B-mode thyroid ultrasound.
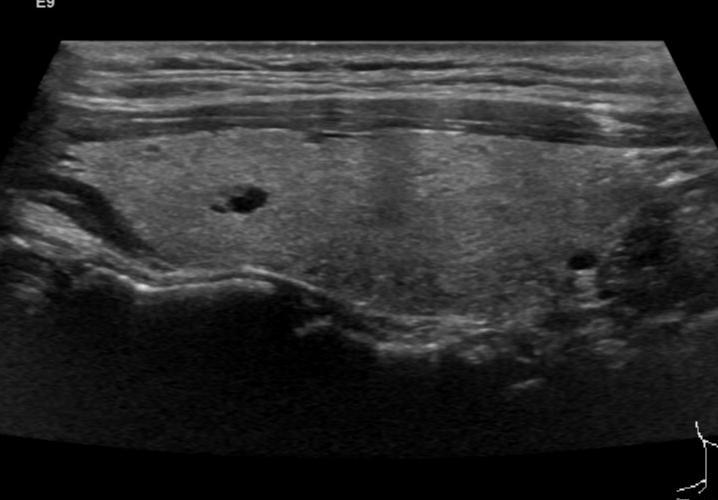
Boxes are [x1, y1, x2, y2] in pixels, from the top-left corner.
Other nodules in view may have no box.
Findings: There is a thyroid nodule at [199, 180, 278, 220].
Pathology: Benign nodule.